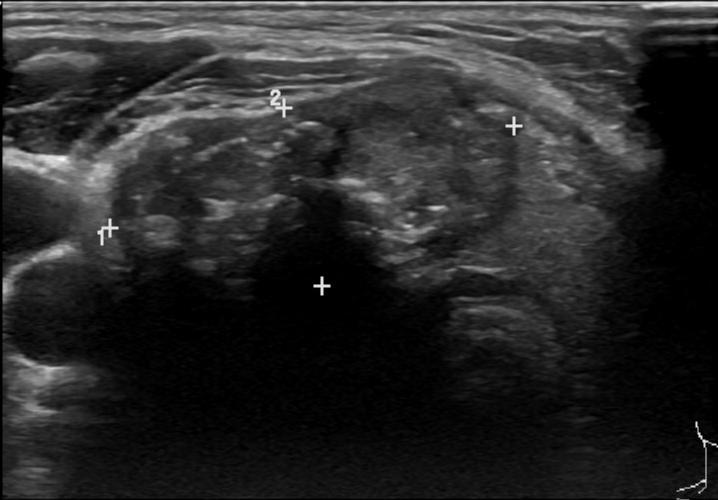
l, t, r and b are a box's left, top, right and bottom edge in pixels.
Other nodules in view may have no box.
Ultrasound of the thyroid gland, two-dimensional grey-scale view.
A malignant thyroid nodule, confirmed by biopsy, at (l=104, t=67, r=531, b=286).